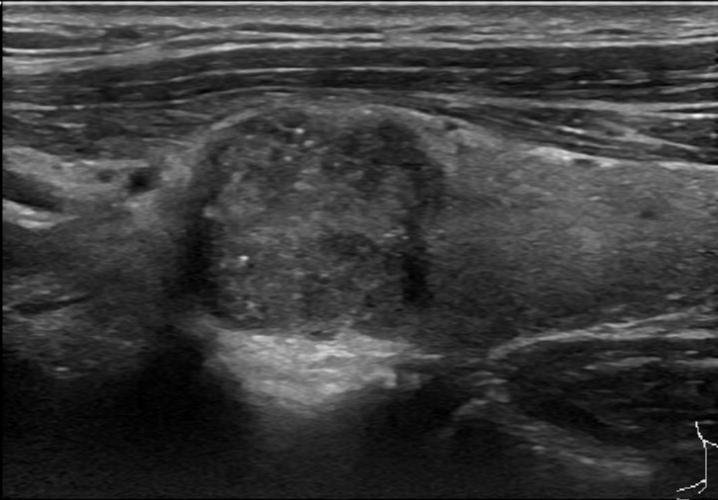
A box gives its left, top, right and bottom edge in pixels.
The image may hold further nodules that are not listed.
B-mode ultrasound of the thyroid.
At [177, 101, 440, 339] there is a thyroid nodule that proved malignant on biopsy.